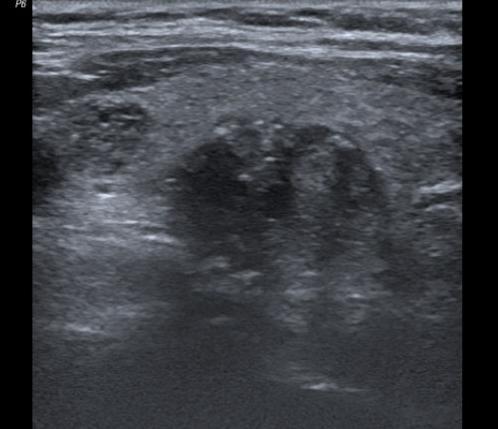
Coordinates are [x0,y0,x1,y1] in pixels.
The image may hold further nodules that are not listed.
Grey-scale thyroid ultrasound image.
{"nodules": [{"box": [167,110,398,295]}], "biopsy": "malignant"}